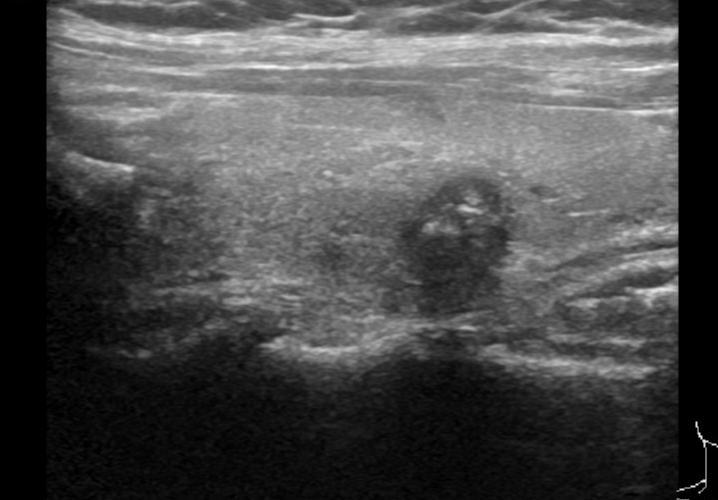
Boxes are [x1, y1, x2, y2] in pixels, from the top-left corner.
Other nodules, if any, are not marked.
Neck ultrasound showing the thyroid, grey scale.
{"nodules": [{"box": [387, 155, 526, 329]}], "biopsy": "malignant"}